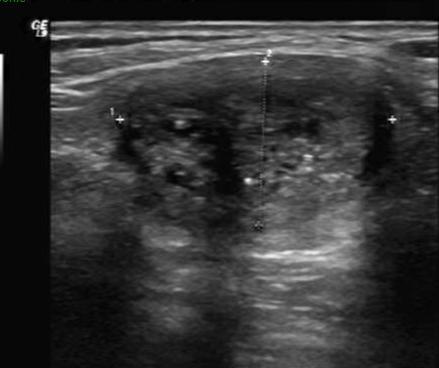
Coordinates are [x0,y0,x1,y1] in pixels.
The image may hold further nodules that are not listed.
Thyroid sonogram, B-mode.
{"nodules": [{"box": [118,64,388,226]}], "biopsy": "benign"}